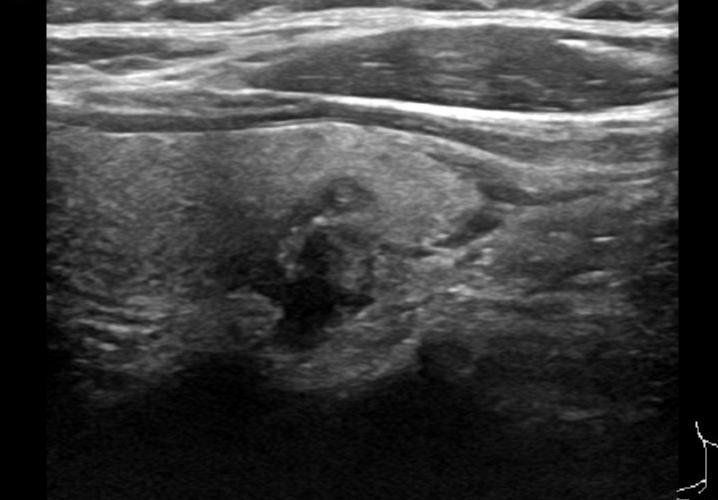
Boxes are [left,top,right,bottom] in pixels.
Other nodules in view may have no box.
Ultrasound of the thyroid gland, two-dimensional grey-scale view.
A nodule lies at [222,163,385,351]. It was malignant on biopsy.